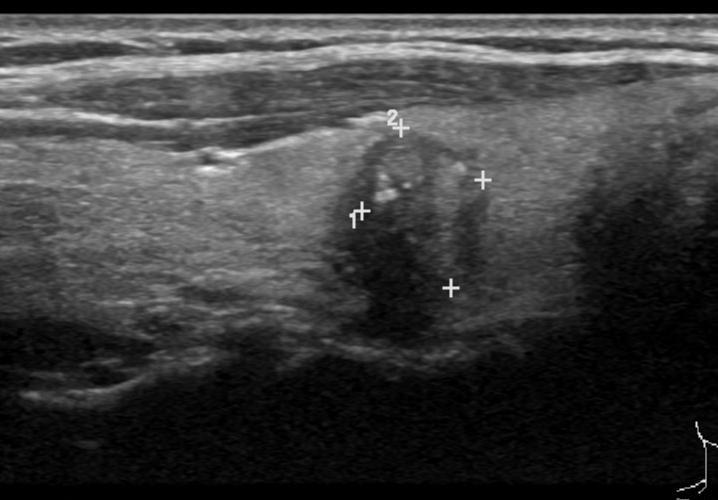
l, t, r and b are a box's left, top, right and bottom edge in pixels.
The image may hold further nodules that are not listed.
Thyroid sonogram, B-mode.
The nodule is at (l=359, t=129, r=478, b=283). Biopsy confirmed a malignant nodule.